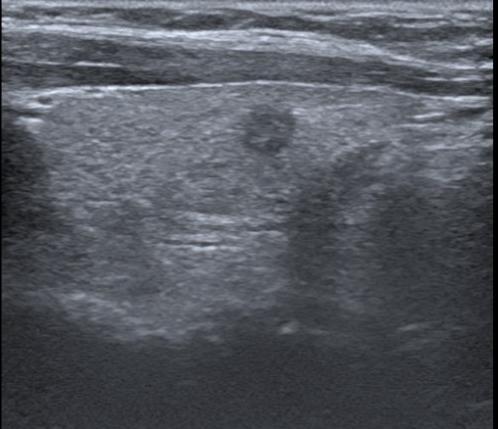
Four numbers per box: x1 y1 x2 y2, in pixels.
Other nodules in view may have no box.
Ultrasound of the thyroid gland, two-dimensional grey-scale view.
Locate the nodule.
(233 102 304 154)
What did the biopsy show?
Malignant on biopsy.